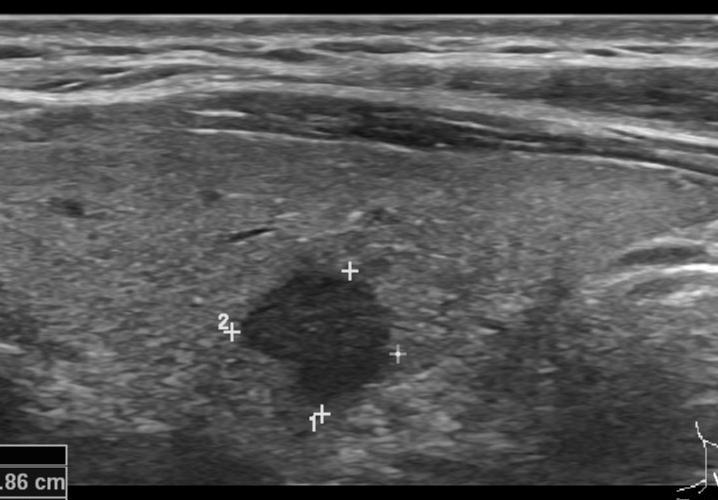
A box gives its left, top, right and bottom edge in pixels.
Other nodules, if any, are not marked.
B-mode ultrasound of the thyroid.
{"nodules": [{"box": [232, 268, 394, 403]}], "biopsy": "malignant"}